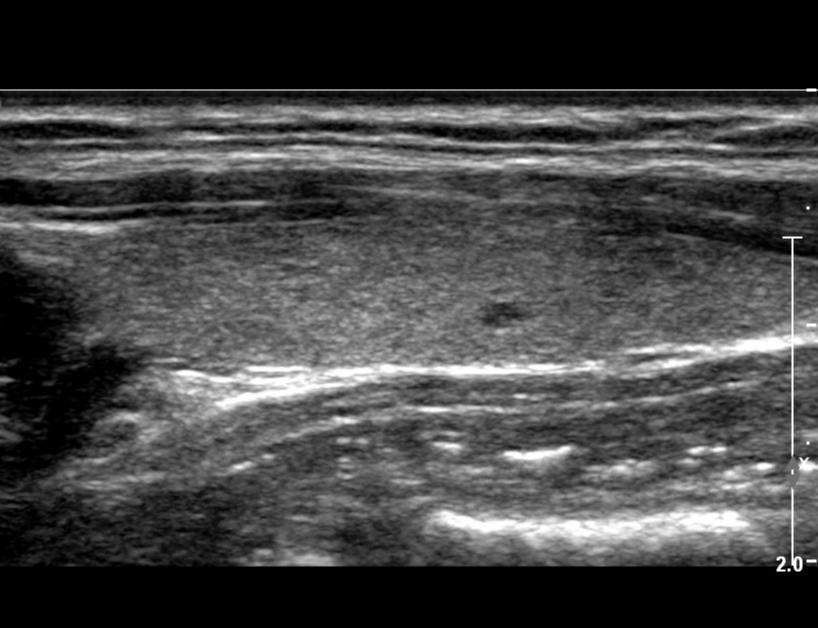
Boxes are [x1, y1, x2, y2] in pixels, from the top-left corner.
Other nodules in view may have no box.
This is a B-mode ultrasound image of the thyroid gland.
{"nodules": [{"box": [470, 285, 547, 346]}], "biopsy": "benign"}